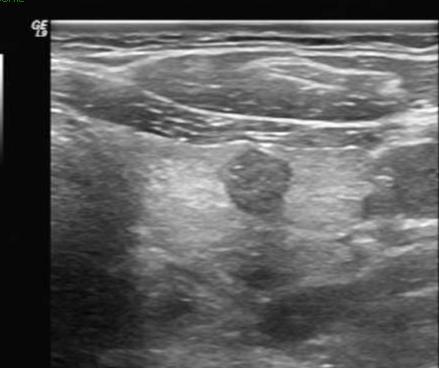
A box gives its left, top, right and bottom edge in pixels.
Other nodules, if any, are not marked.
Still image from a thyroid ultrasound examination.
A thyroid nodule occupies [214, 148, 299, 218]. Biopsy confirmed a benign nodule.